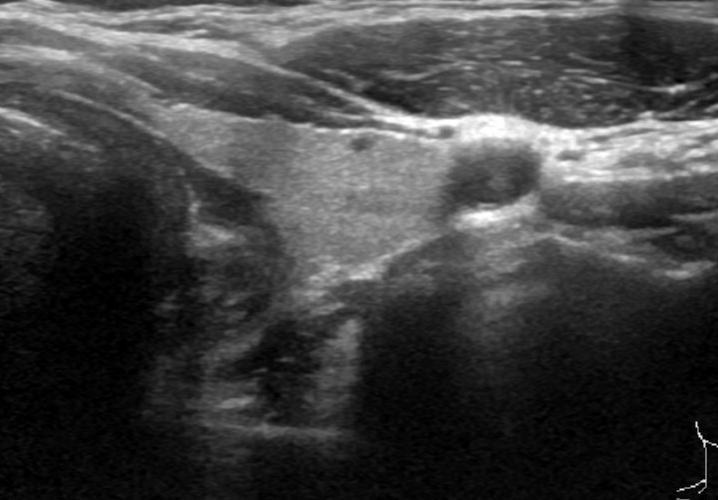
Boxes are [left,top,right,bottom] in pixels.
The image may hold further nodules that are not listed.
Neck ultrasound showing the thyroid, grey scale.
{"nodules": [{"box": [334,125,385,159]}], "biopsy": "benign"}